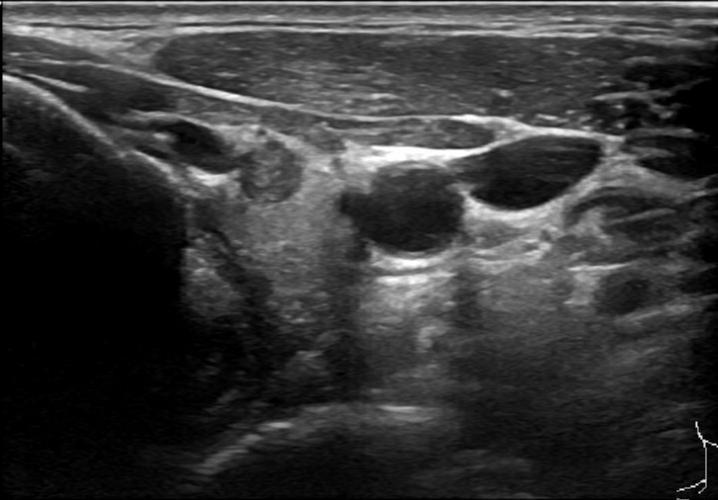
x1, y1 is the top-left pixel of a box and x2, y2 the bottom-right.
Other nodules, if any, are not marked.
B-mode ultrasound of the thyroid.
A nodule lies at (x1=232 y1=125 x2=319 y2=216). The biopsy-confirmed diagnosis is malignant.